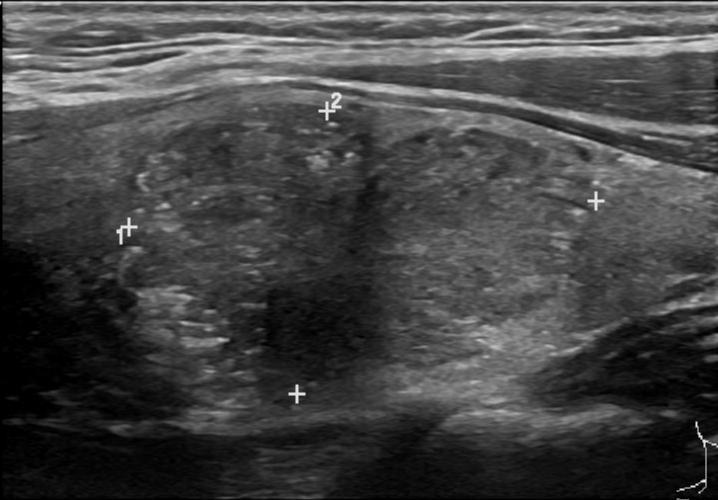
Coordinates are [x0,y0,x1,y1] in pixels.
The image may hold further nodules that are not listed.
B-mode ultrasound of the thyroid.
Findings: A nodule lies at [139,107,610,408]. It spans about two thirds of the image width.
Pathology: Malignant.